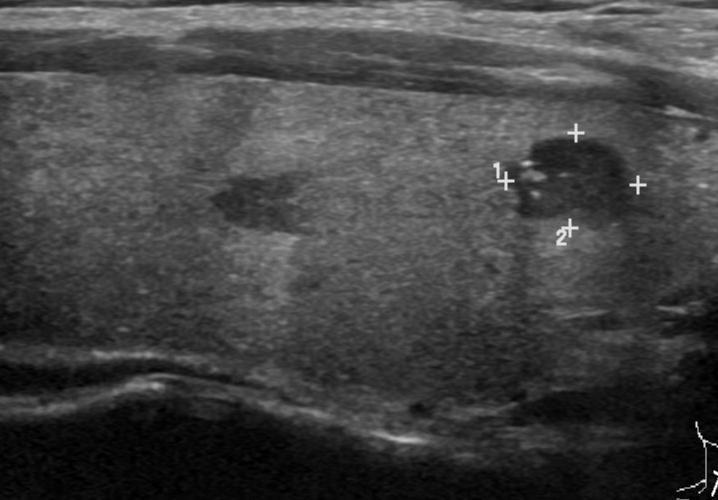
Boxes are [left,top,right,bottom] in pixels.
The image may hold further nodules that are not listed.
This is a B-mode ultrasound image of the thyroid gland.
A malignant thyroid nodule, confirmed by biopsy, at [510,134,634,230].